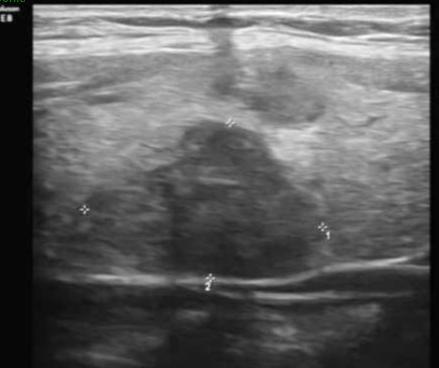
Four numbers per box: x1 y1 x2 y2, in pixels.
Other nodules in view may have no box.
Ultrasound of the thyroid gland, two-dimensional grey-scale view.
Biopsy-proven malignant nodule at (88 125 325 282). It spans about half of the image width.